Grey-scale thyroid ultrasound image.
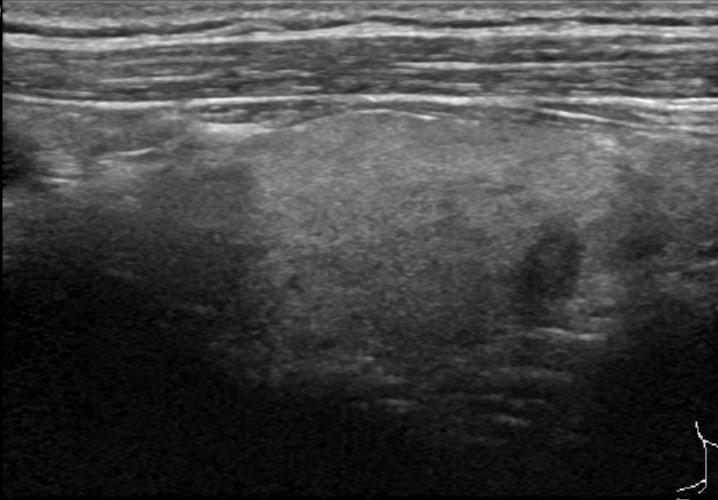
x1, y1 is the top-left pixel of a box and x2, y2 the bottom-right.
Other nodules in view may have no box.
The nodule is at (x1=513 y1=216 x2=586 y2=314). Biopsy confirmed a malignant nodule.